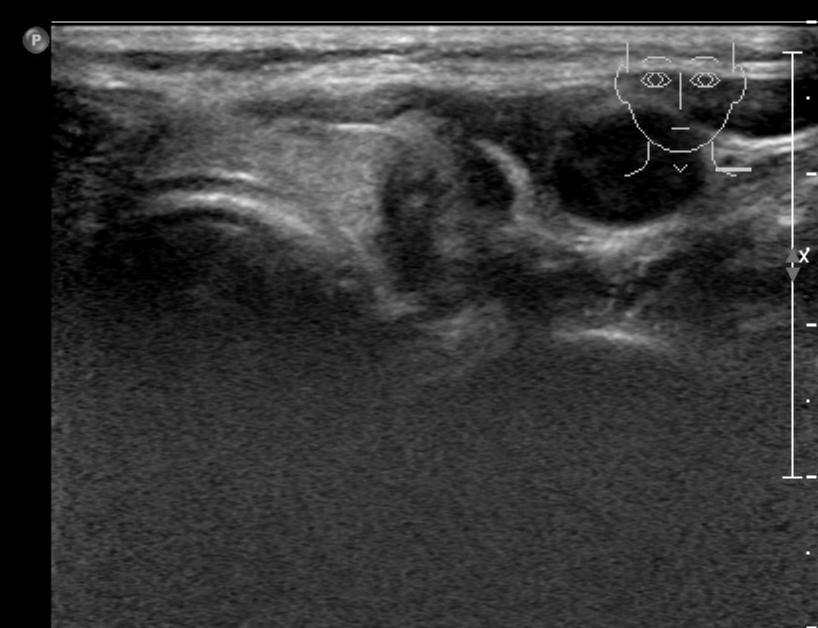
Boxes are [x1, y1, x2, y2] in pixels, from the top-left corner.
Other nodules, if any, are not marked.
Thyroid sonogram, B-mode.
A thyroid nodule is seen at [371, 115, 523, 313]. Biopsy result: malignant.